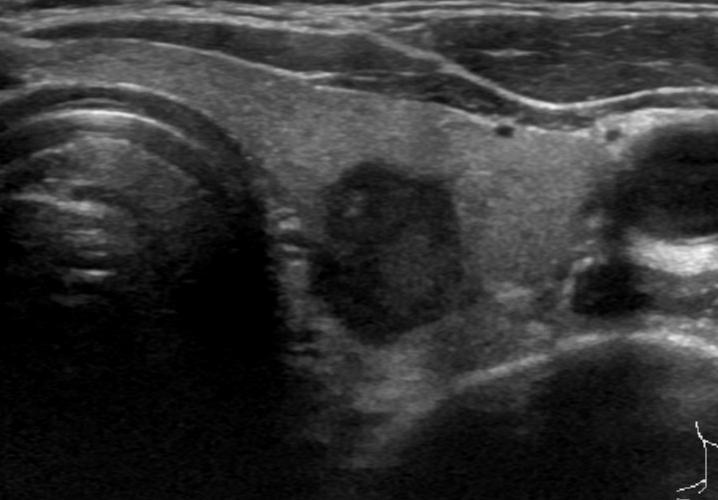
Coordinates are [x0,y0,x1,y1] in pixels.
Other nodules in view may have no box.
This is a B-mode ultrasound image of the thyroid gland.
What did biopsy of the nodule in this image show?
Malignant on biopsy.
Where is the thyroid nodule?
[293,152,484,353]